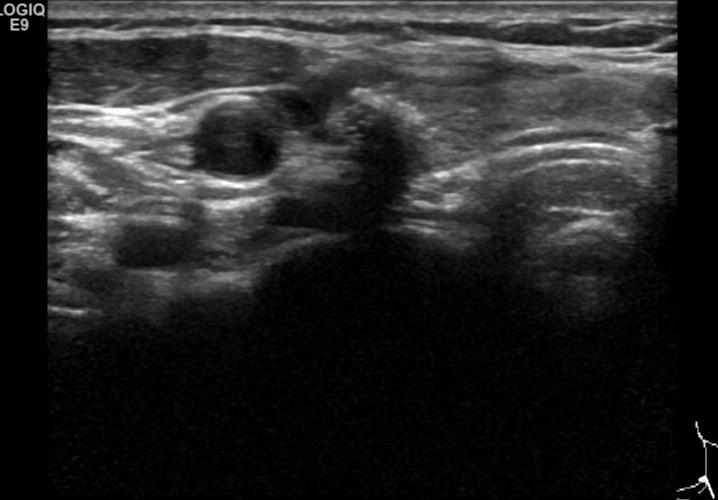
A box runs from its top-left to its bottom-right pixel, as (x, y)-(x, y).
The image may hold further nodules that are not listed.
Neck ultrasound showing the thyroid, grey scale.
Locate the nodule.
The nodule is at (323, 65)-(438, 207).
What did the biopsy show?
Malignant.